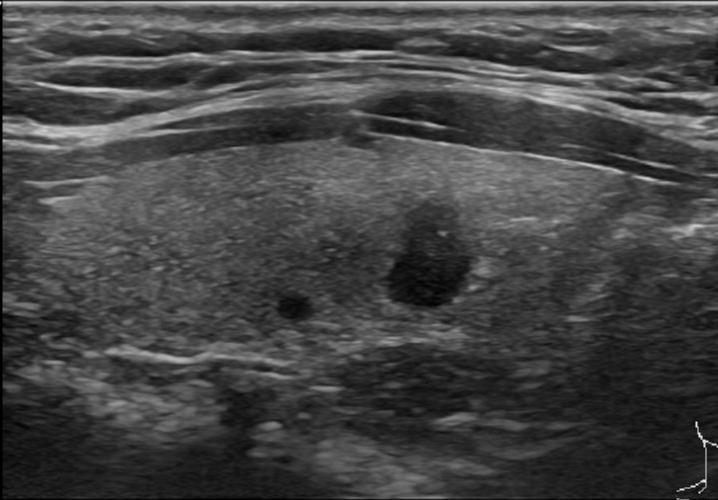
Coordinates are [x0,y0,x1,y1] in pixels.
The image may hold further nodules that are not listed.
Still image from a thyroid ultrasound examination.
The nodule is at [384,187,480,315]. Its width is about an eighth of the image's. The biopsy-confirmed diagnosis is malignant.